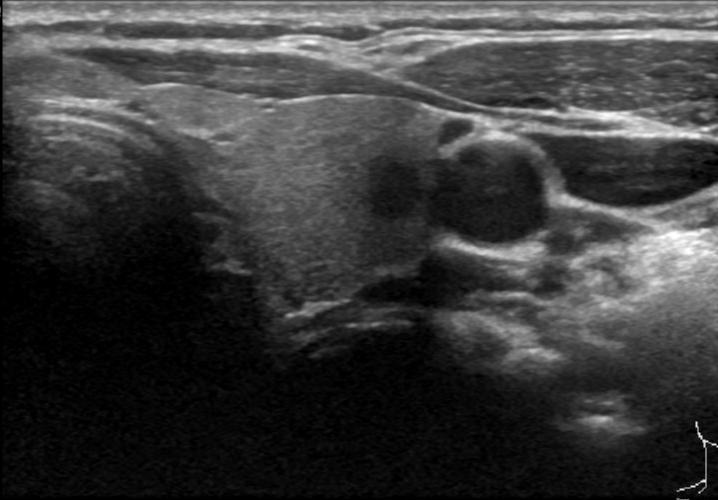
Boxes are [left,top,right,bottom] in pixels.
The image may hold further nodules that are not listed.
Still image from a thyroid ultrasound examination.
Biopsy-proven malignant nodule at [358,127,428,230]. It spans about a tenth of the image width.